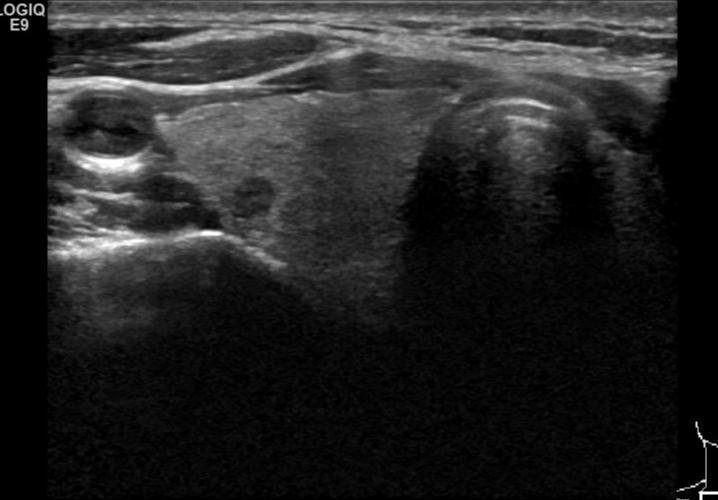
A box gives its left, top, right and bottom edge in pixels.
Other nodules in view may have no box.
Thyroid sonogram, B-mode.
Finding: A thyroid nodule occupies [220, 168, 284, 230].
Outcome: Benign nodule.